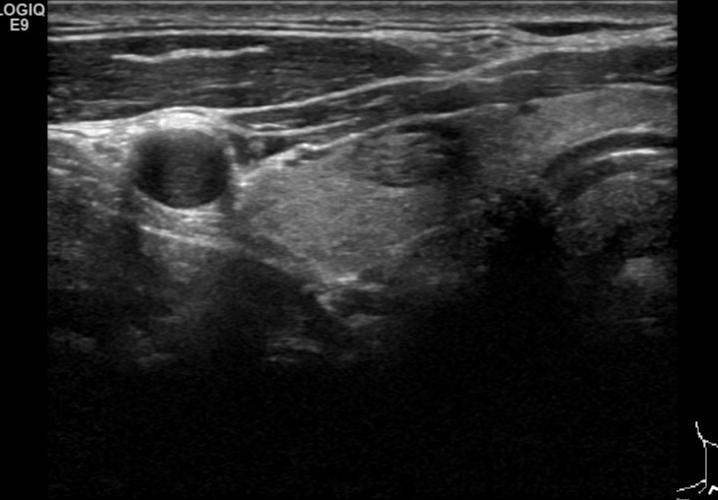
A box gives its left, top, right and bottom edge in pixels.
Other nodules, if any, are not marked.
This is a B-mode ultrasound image of the thyroid gland.
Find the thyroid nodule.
The nodule is at [339, 122, 477, 189].
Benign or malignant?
It was benign on biopsy.